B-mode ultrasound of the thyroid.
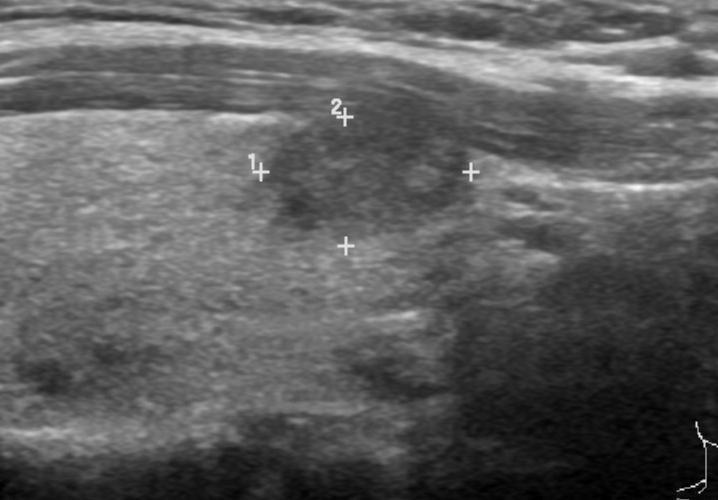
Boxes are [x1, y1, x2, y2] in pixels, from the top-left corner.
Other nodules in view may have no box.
The nodule is at [264, 109, 469, 233]. It spans about a quarter of the image width. The biopsy-confirmed diagnosis is malignant.